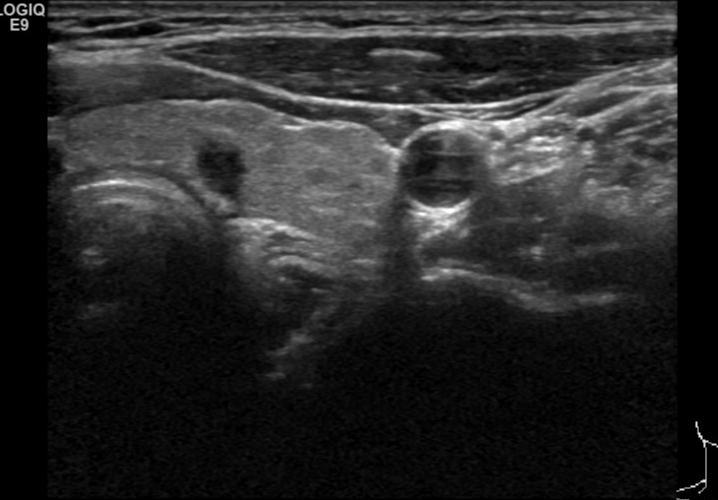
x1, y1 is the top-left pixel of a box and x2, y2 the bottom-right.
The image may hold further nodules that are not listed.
Ultrasound of the thyroid gland, two-dimensional grey-scale view.
Findings: The nodule is at (x1=181 y1=126 x2=259 y2=210). Its width is about a tenth of the image's.
Pathology: Malignant nodule.